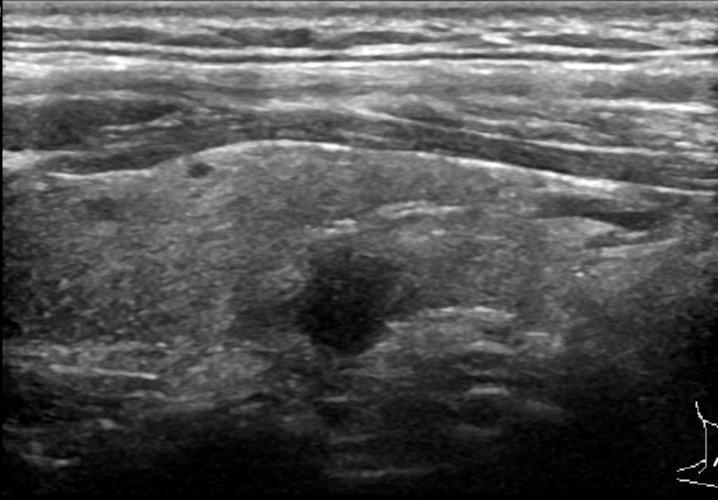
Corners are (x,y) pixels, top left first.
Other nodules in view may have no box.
Ultrasound of the thyroid gland, two-dimensional grey-scale view.
FINDINGS
The nodule is at (274,228) to (411,365).
BIOPSY
Malignant.